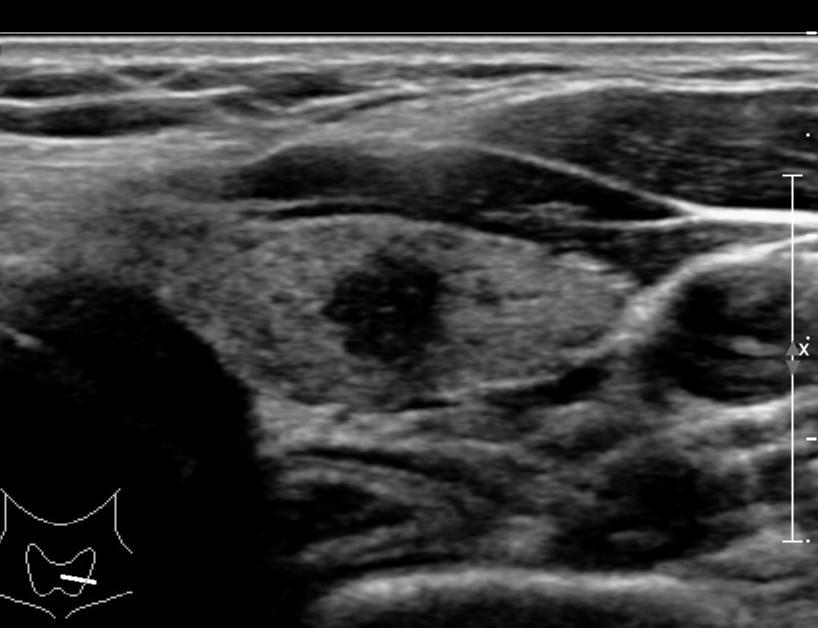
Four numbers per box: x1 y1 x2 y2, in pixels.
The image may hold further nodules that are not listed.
Ultrasound of the thyroid gland, two-dimensional grey-scale view.
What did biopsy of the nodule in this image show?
Malignant on biopsy.
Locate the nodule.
At (320 234 468 382).